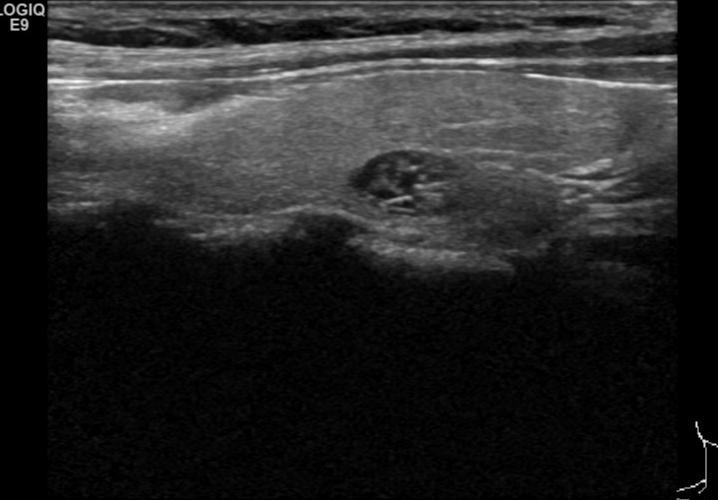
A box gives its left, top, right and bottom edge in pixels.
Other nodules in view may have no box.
Still image from a thyroid ultrasound examination.
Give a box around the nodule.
The nodule is at [350, 142, 471, 222].
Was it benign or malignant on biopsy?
Biopsy showed a benign nodule.